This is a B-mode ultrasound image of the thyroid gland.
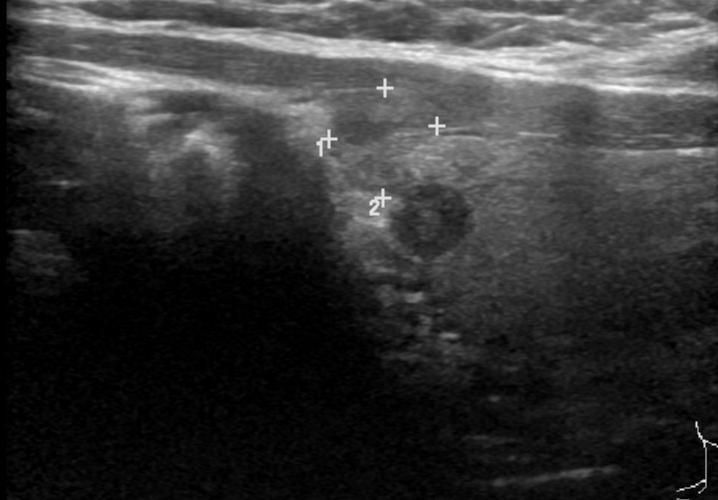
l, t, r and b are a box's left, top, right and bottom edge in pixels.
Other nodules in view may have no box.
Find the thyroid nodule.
(l=331, t=84, r=427, b=193)
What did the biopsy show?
Malignant.